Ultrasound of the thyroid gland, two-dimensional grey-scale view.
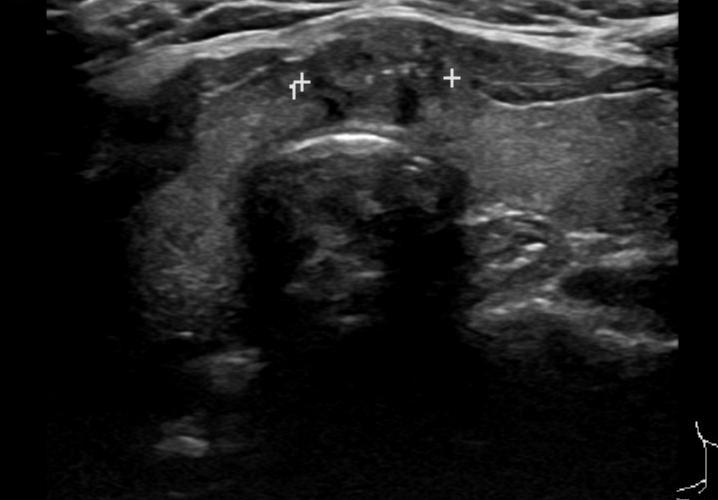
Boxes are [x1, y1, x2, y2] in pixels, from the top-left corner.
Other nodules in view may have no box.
Ultrasound: A nodule lies at [304, 31, 444, 130].
Biopsy: Malignant nodule.